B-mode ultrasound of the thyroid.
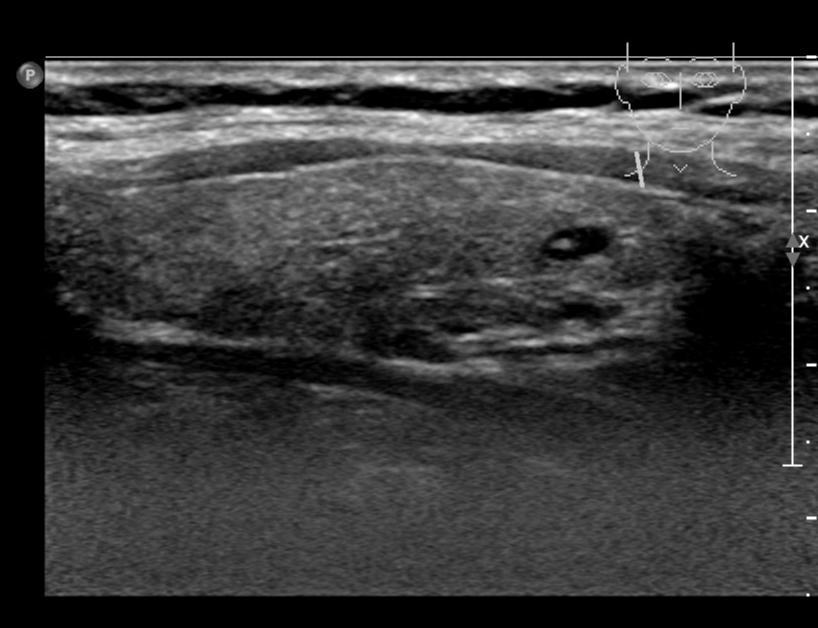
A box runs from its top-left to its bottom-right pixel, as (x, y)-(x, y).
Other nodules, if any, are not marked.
Ultrasound: A thyroid nodule is seen at (536, 217)-(627, 271).
Biopsy: Benign nodule.